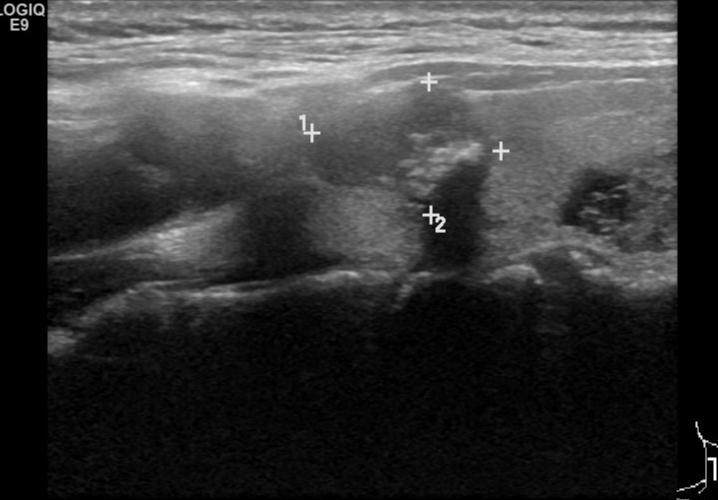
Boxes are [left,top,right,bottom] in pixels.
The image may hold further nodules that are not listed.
Ultrasound of the thyroid gland, two-dimensional grey-scale view.
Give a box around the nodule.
At [309,86,493,211].
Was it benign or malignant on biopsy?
Malignant.